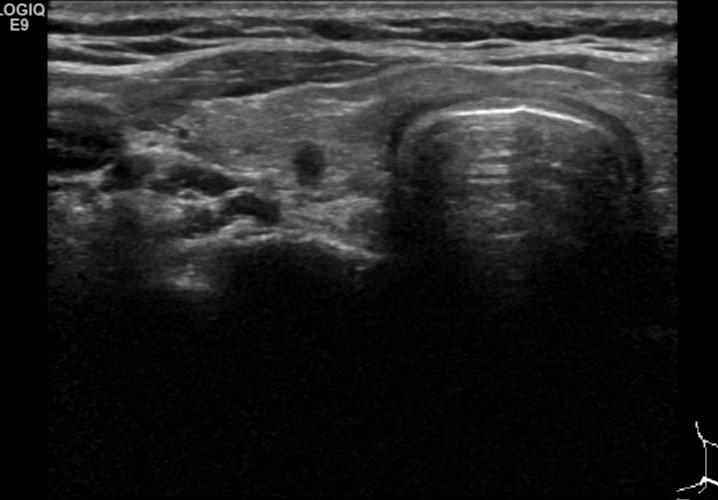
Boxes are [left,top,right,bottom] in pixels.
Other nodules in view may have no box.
Ultrasound of the thyroid gland, two-dimensional grey-scale view.
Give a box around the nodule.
At [276,137,336,203].
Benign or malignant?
Malignant.